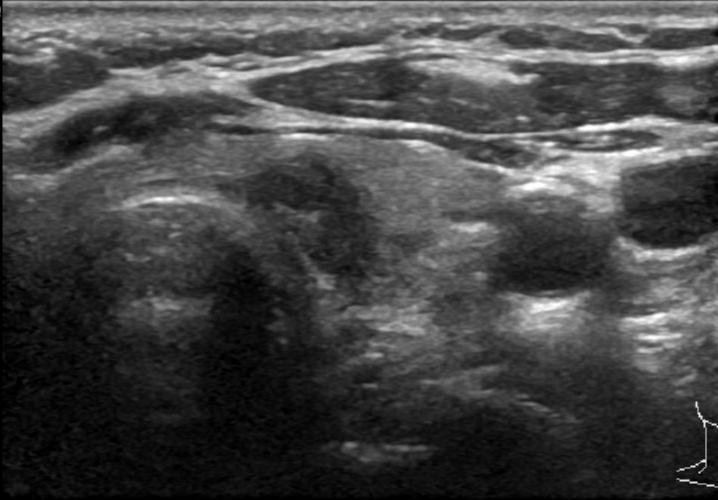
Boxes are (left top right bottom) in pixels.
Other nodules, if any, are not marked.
Neck ultrasound showing the thyroid, grey scale.
Pathology: malignant
Location: (242 147 389 309)